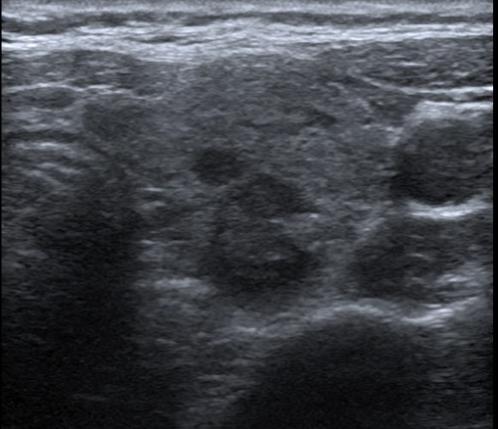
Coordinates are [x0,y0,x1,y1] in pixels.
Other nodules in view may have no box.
B-mode thyroid ultrasound.
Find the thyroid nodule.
The nodule is at [195,168,324,315].
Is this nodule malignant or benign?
Malignant on biopsy.